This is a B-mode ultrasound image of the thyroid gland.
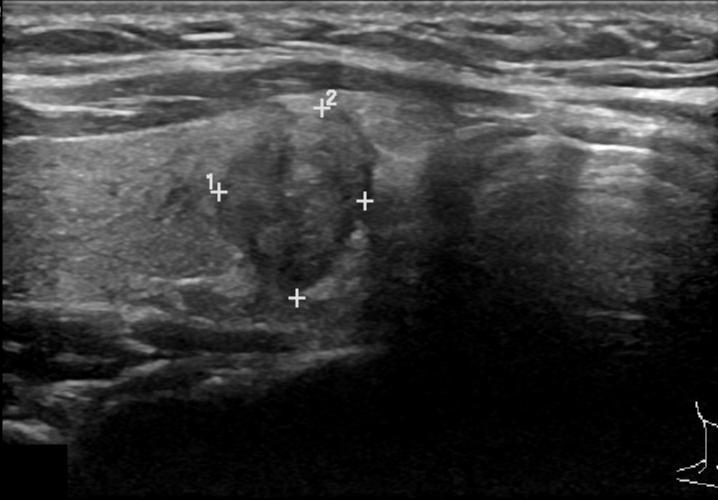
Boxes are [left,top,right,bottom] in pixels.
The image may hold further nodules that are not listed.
A thyroid nodule occupies [216,103,376,294]. The biopsy-confirmed diagnosis is malignant.